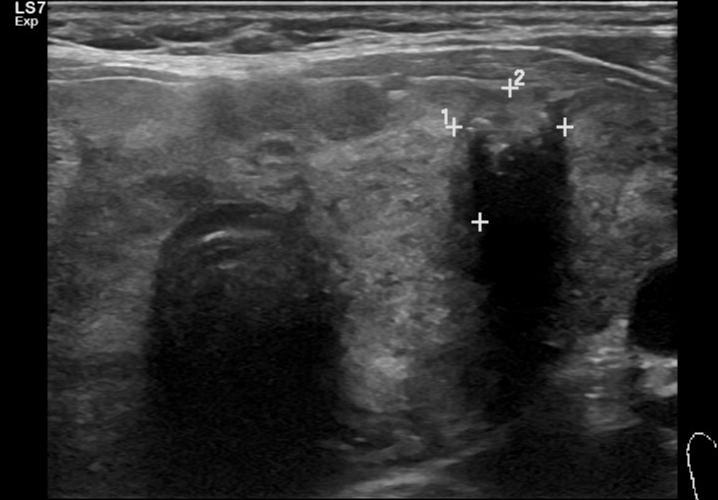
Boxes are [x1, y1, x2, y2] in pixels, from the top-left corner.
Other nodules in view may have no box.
Ultrasound of the thyroid gland, two-dimensional grey-scale view.
A nodule lies at [458, 87, 550, 213]. The biopsy-confirmed diagnosis is malignant.